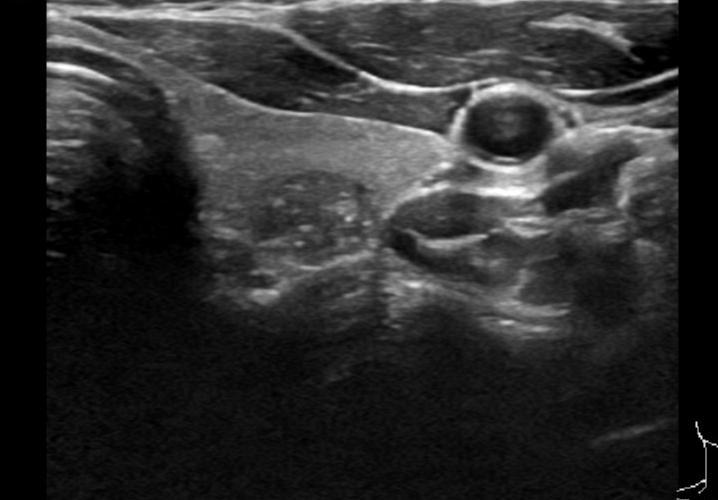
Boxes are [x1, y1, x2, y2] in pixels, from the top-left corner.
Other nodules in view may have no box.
Thyroid sonogram, B-mode.
The nodule is at [241, 163, 386, 284]. It was malignant on biopsy.